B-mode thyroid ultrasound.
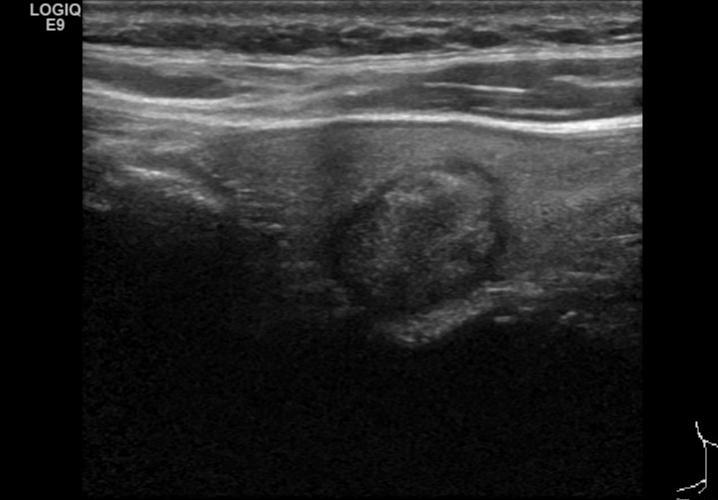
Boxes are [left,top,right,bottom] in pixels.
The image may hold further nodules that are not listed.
Location: [319,151,519,335]
Pathology: malignant